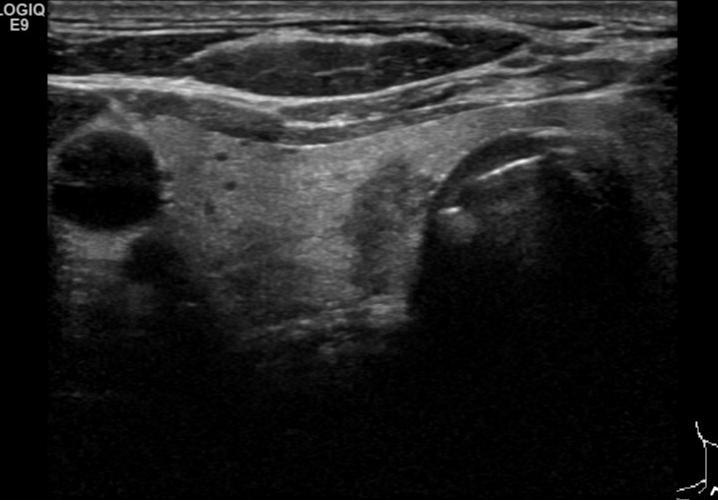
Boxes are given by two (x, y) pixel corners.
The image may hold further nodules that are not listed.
B-mode ultrasound of the thyroid.
A thyroid nodule occupies (338, 142)-(440, 250). The biopsy-confirmed diagnosis is malignant.